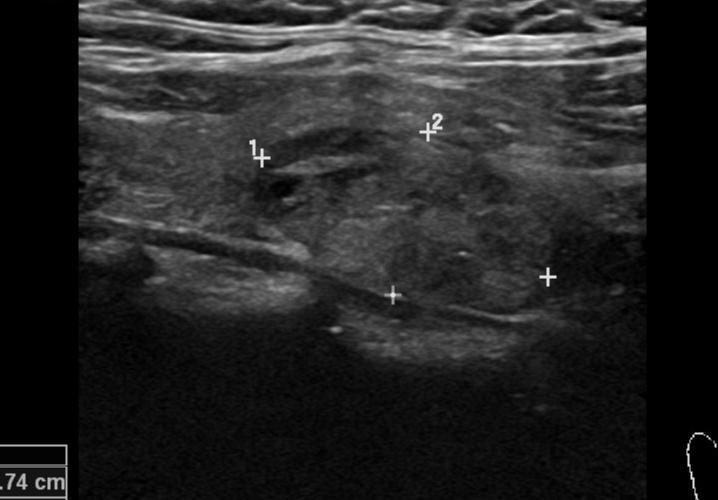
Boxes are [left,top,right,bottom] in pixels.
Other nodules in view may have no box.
Ultrasound of the thyroid gland, two-dimensional grey-scale view.
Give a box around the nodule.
The nodule is at [247,115,553,321].
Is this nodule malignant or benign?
Biopsy showed a benign nodule.